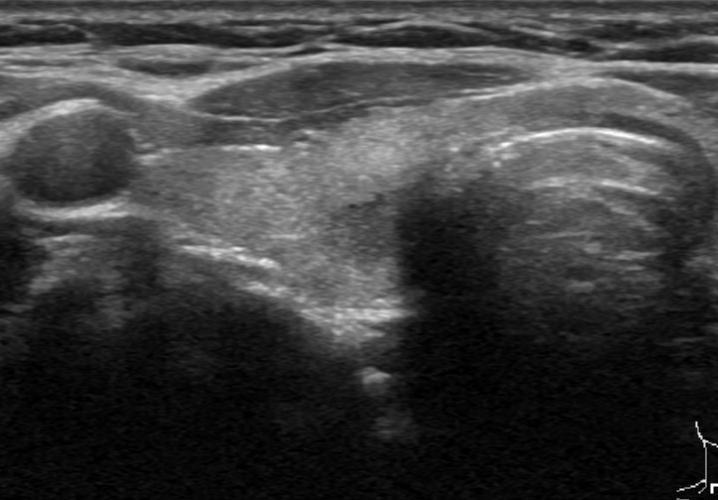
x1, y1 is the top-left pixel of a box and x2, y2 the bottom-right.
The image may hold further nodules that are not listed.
Thyroid sonogram, B-mode.
Location: (x1=323 y1=182 x2=406 y2=278)
Pathology: malignant